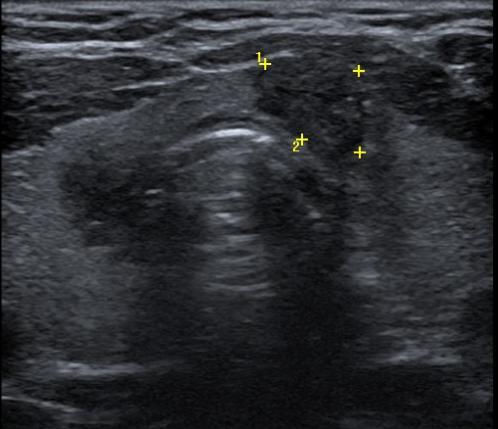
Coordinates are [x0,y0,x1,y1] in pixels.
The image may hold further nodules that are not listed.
Thyroid sonogram, B-mode.
Malignant nodule (biopsy-confirmed): [255,54,368,155].